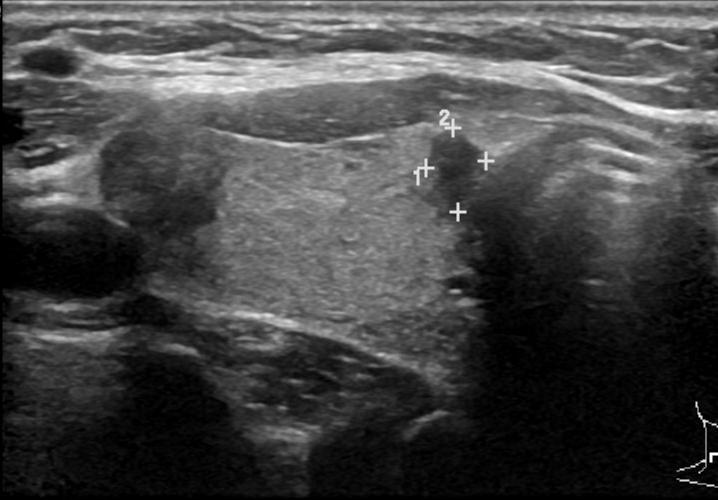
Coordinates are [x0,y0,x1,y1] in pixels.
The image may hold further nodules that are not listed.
B-mode thyroid ultrasound.
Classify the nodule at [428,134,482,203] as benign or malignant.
Malignant on biopsy.